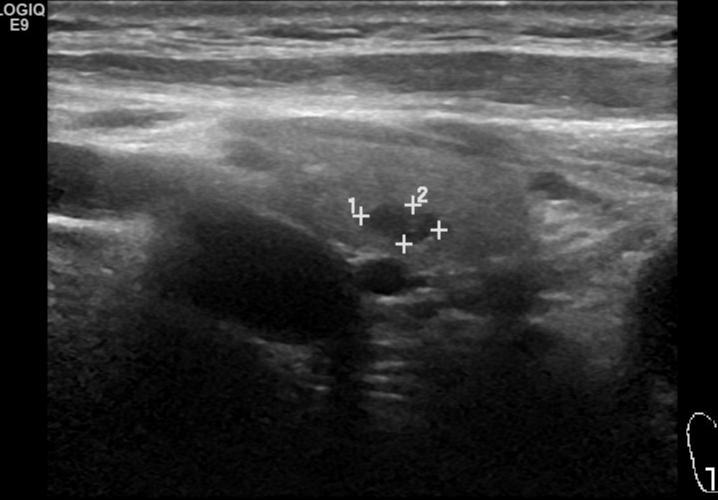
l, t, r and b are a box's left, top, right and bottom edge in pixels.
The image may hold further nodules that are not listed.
Still image from a thyroid ultrasound examination.
Thyroid nodule at (l=365, t=194, r=430, b=243). Benign on biopsy.